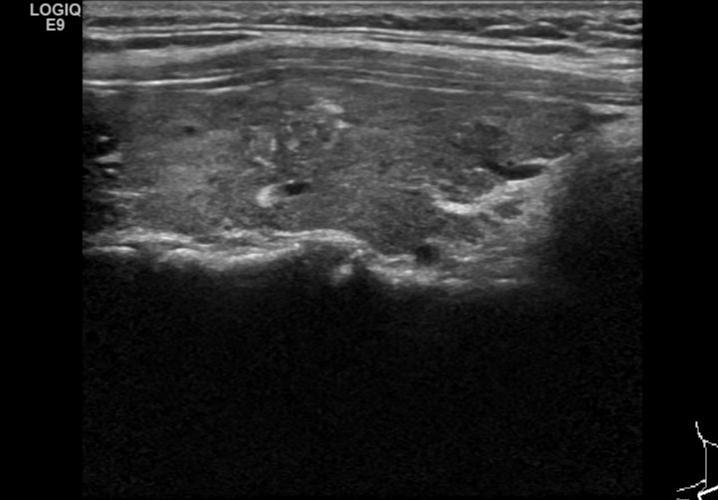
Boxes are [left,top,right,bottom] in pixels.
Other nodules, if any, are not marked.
Neck ultrasound showing the thyroid, grey scale.
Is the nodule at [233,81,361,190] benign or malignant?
Malignant on biopsy.